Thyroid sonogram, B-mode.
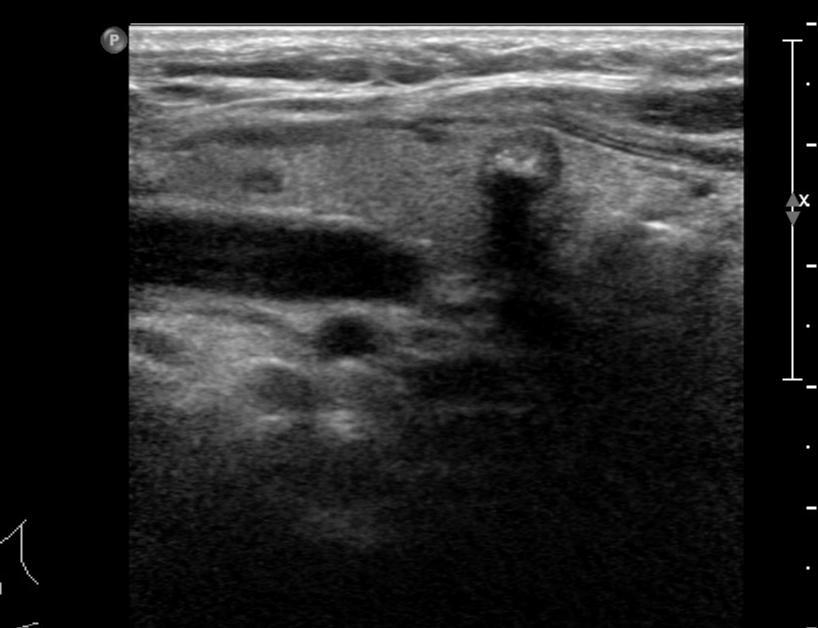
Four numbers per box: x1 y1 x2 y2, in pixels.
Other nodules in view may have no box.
A thyroid nodule occupies (476 124 571 204). Benign on biopsy.